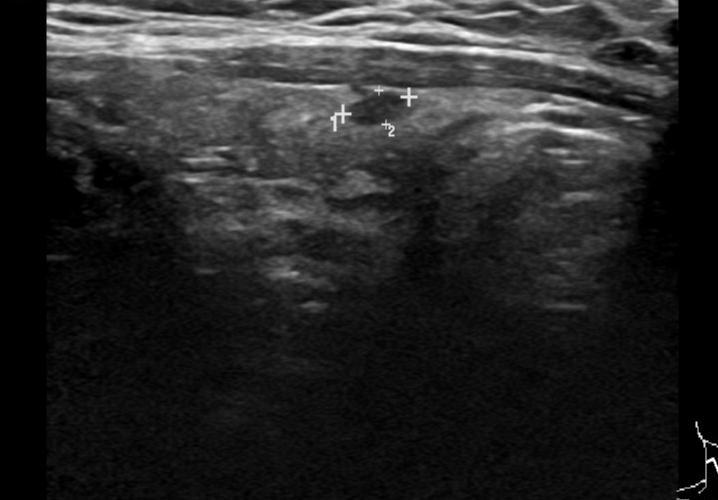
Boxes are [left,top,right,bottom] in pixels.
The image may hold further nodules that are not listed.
Ultrasound of the thyroid gland, two-dimensional grey-scale view.
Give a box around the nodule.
The nodule is at [345,90,404,126].
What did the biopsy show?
Benign on biopsy.